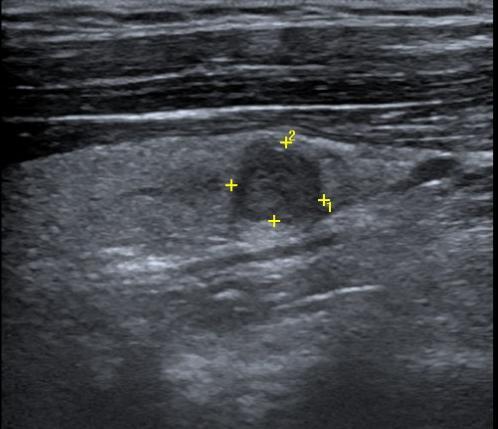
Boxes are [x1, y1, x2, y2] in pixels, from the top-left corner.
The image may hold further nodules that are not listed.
Grey-scale thyroid ultrasound image.
Finding: A nodule lies at [235, 139, 321, 219]. It spans about a sixth of the image width.
Outcome: Benign.